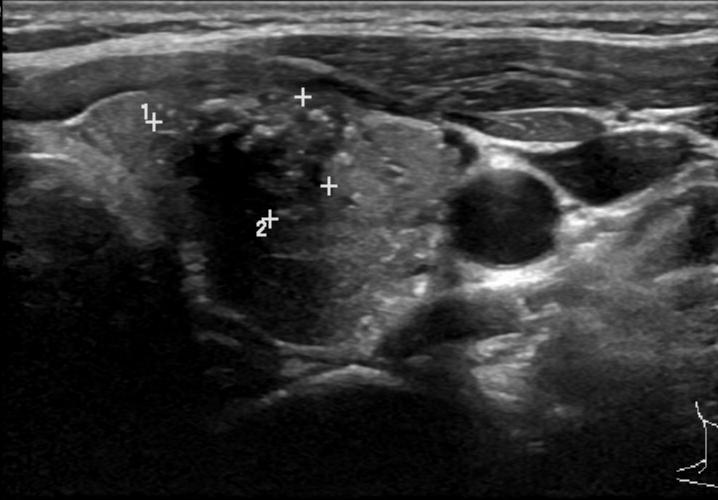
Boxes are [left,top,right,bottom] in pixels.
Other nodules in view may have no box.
Grey-scale thyroid ultrasound image.
Ultrasound: The nodule is at [157,86,349,216].
Biopsy: Malignant.